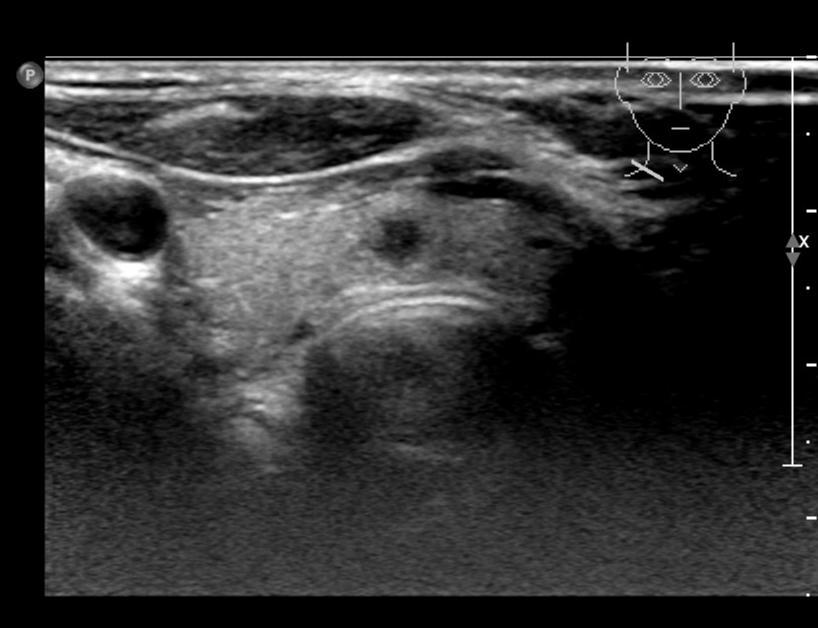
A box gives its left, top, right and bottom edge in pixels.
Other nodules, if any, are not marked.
Still image from a thyroid ultrasound examination.
Finding: A thyroid nodule is seen at [363, 208, 435, 274].
Outcome: Malignant nodule.